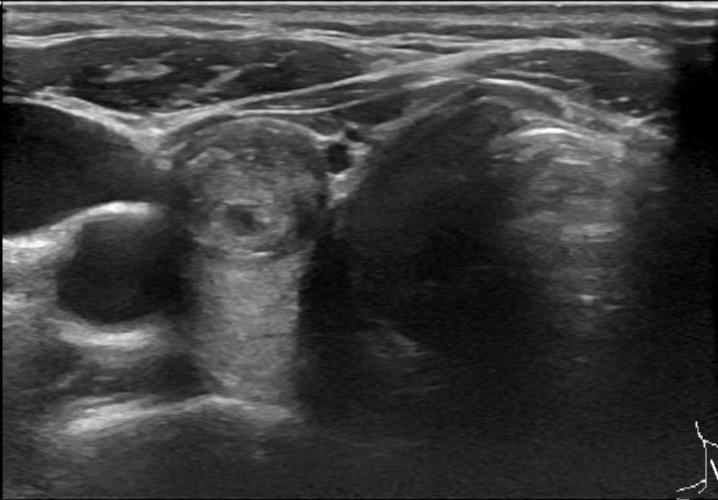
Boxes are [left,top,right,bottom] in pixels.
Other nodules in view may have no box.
Still image from a thyroid ultrasound examination.
Ultrasound: A thyroid nodule occupies [156,110,341,260].
Biopsy: Malignant.